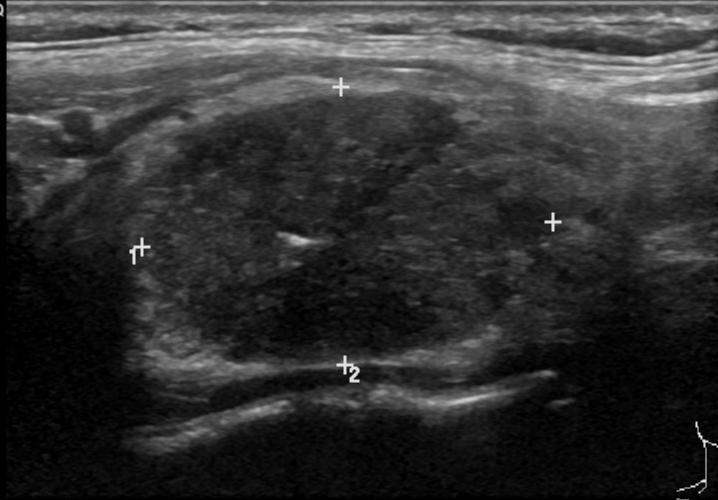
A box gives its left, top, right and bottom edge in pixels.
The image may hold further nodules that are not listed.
This is a B-mode ultrasound image of the thyroid gland.
Malignant nodule (biopsy-confirmed): [116, 87, 547, 371]. It spans about three fifths of the image width.